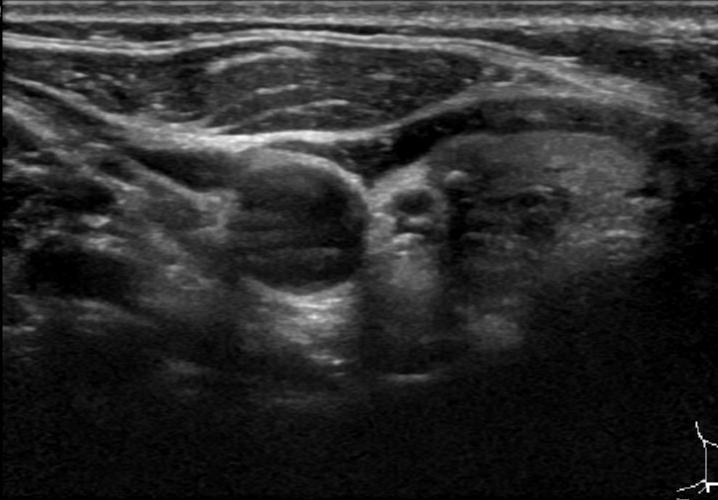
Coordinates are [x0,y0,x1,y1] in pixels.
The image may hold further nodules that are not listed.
Ultrasound of the thyroid gland, two-dimensional grey-scale view.
{"nodules": [{"box": [410,126,593,271]}], "biopsy": "malignant"}